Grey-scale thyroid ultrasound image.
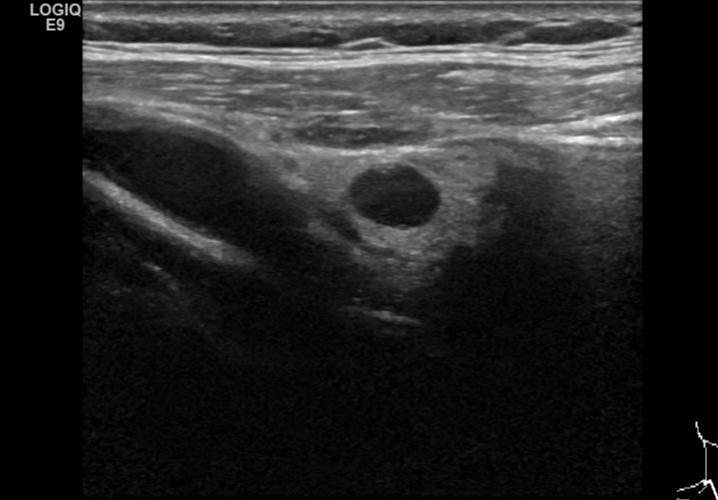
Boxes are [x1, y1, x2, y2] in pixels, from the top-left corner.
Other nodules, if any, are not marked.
Nodule: [340, 156, 451, 238]
Biopsy result: benign